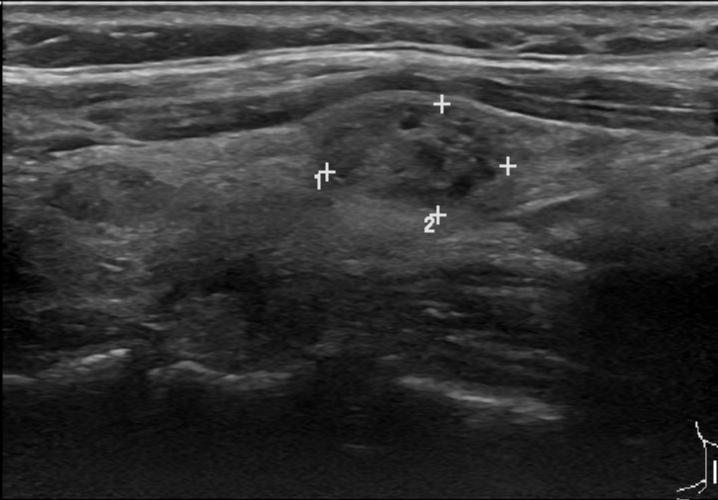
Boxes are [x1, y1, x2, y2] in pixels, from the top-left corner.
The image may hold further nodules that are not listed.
Still image from a thyroid ultrasound examination.
{"nodules": [{"box": [313, 101, 506, 213]}], "biopsy": "benign"}